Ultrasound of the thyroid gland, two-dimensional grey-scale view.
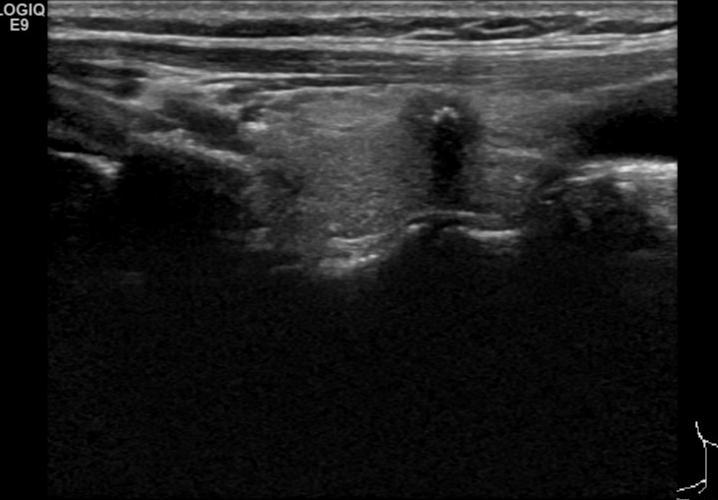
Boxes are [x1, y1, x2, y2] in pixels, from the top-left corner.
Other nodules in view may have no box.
{"nodules": [{"box": [392, 81, 498, 159]}], "biopsy": "malignant"}